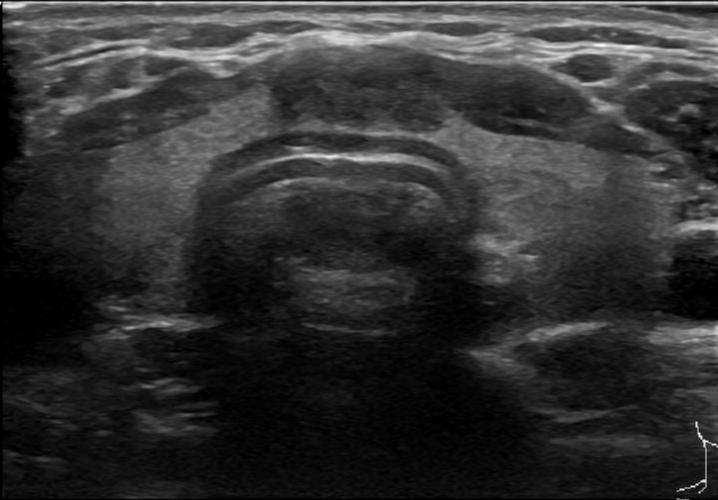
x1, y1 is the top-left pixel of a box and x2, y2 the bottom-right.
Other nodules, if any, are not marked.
Still image from a thyroid ultrasound examination.
FINDINGS
A thyroid nodule occupies (x1=264 y1=34 x2=452 y2=143).
BIOPSY
Malignant nodule.